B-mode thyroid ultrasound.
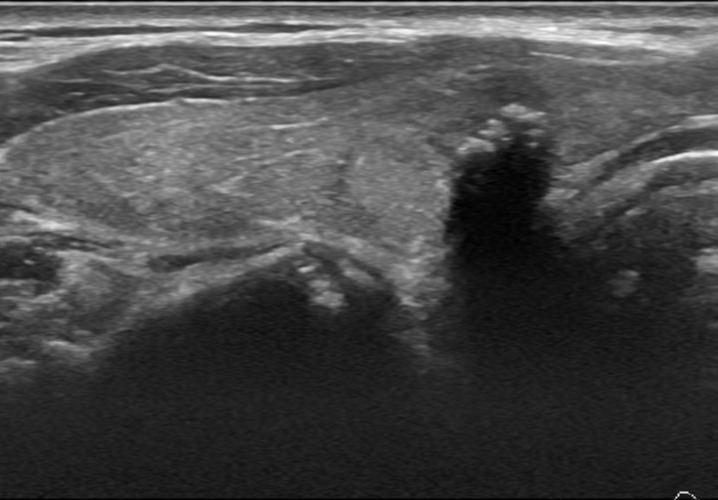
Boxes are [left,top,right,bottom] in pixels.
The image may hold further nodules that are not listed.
Findings: The nodule is at [446,98,547,166].
Pathology: Malignant nodule.